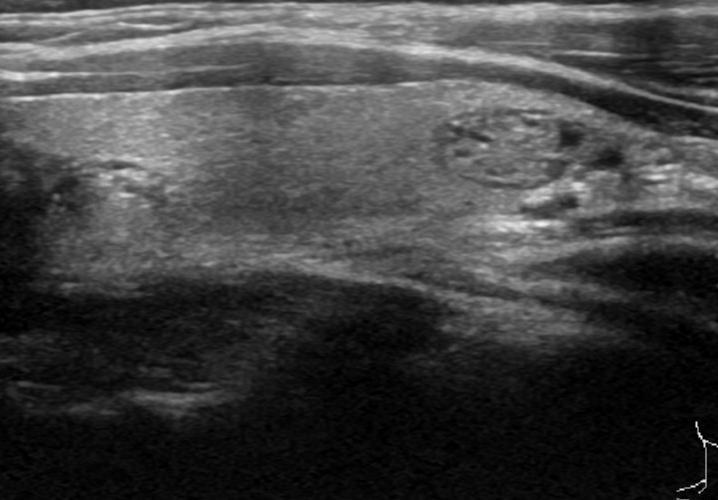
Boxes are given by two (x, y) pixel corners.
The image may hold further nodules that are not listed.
B-mode thyroid ultrasound.
FINDINGS
A nodule lies at (428, 93)-(603, 203).
BIOPSY
Benign.